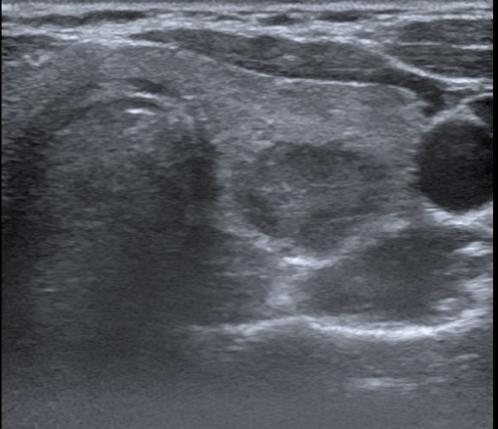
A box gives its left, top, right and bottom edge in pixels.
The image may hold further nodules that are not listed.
Neck ultrasound showing the thyroid, grey scale.
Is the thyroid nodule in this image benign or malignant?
Malignant on biopsy.
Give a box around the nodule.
The nodule is at [229, 130, 402, 264].